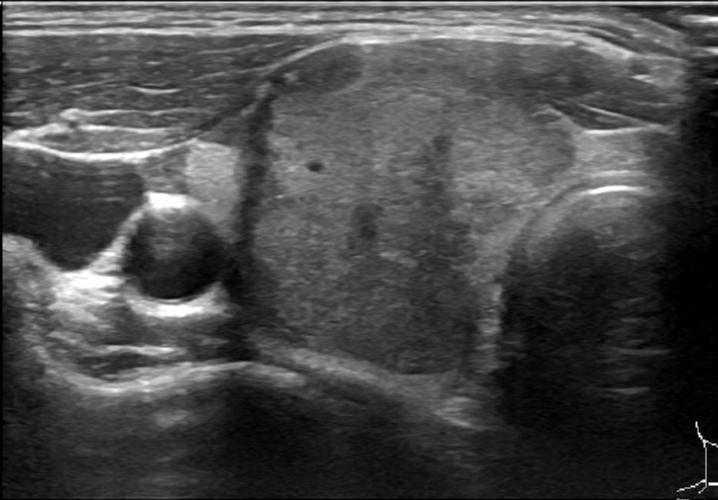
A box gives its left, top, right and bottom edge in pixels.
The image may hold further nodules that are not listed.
Grey-scale thyroid ultrasound image.
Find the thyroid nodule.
At [235, 24, 584, 390].
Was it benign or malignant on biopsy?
It was malignant on biopsy.